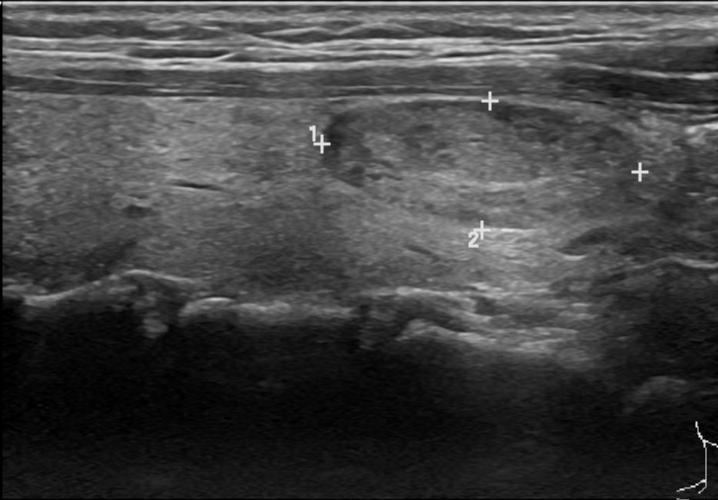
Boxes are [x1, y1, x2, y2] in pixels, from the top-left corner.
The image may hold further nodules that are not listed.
Neck ultrasound showing the thyroid, grey scale.
{"nodules": [{"box": [324, 95, 641, 229]}], "biopsy": "benign"}